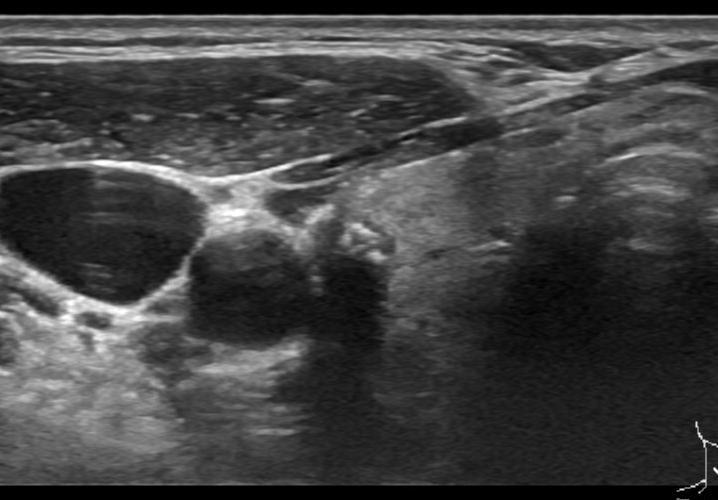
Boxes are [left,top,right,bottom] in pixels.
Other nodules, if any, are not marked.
Neck ultrasound showing the thyroid, grey scale.
{"nodules": [{"box": [317,207,410,274]}], "biopsy": "malignant"}